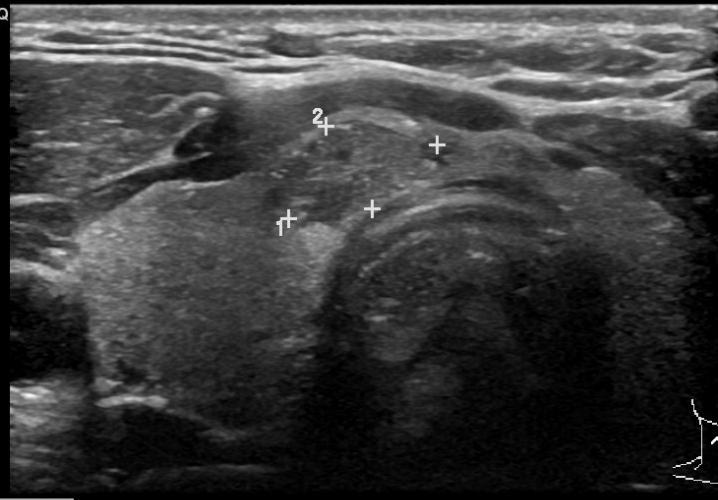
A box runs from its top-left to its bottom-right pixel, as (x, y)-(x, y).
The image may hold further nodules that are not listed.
This is a B-mode ultrasound image of the thyroid gland.
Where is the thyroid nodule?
At (269, 113)-(440, 226).
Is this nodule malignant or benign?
Biopsy showed a malignant nodule.